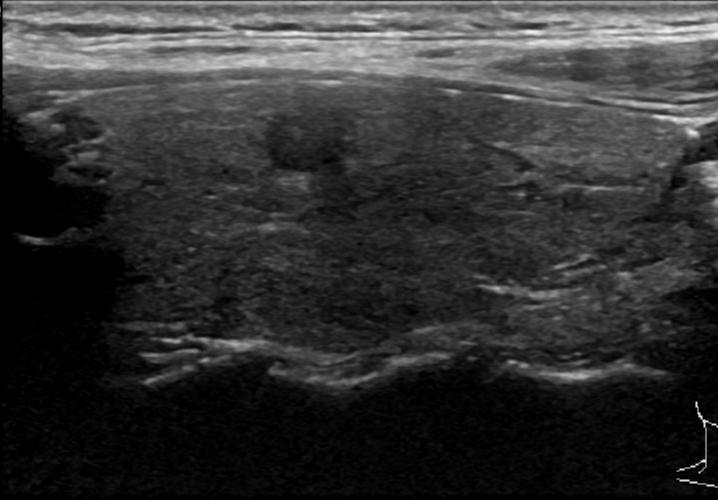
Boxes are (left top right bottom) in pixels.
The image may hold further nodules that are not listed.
B-mode thyroid ultrasound.
Nodule: (248 92 366 187)
Biopsy result: malignant